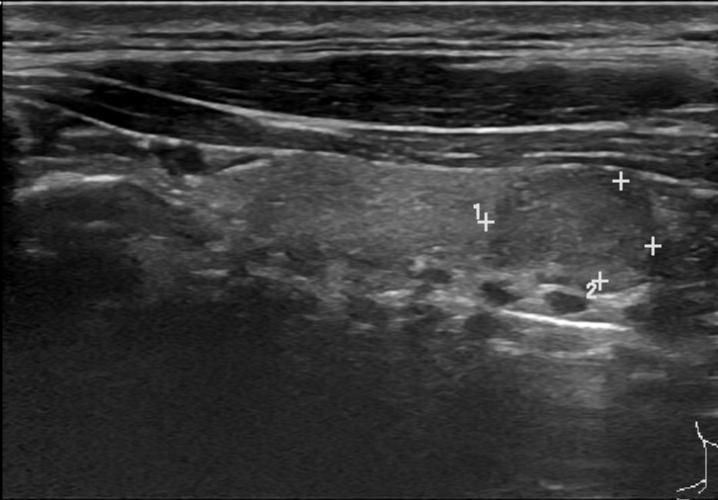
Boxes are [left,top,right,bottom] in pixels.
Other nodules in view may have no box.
Thyroid sonogram, B-mode.
Finding: A thyroid nodule is seen at [497,170,650,284].
Outcome: Benign nodule.